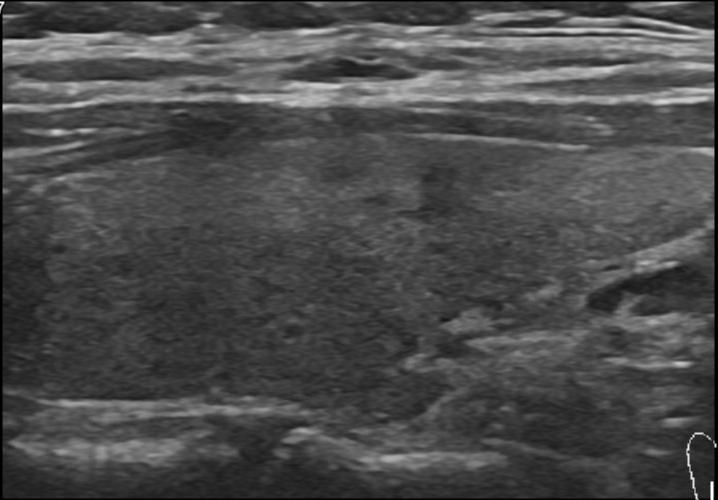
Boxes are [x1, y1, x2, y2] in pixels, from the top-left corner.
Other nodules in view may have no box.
B-mode ultrasound of the thyroid.
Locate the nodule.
At [408, 144, 474, 223].
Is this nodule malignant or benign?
It was benign on biopsy.